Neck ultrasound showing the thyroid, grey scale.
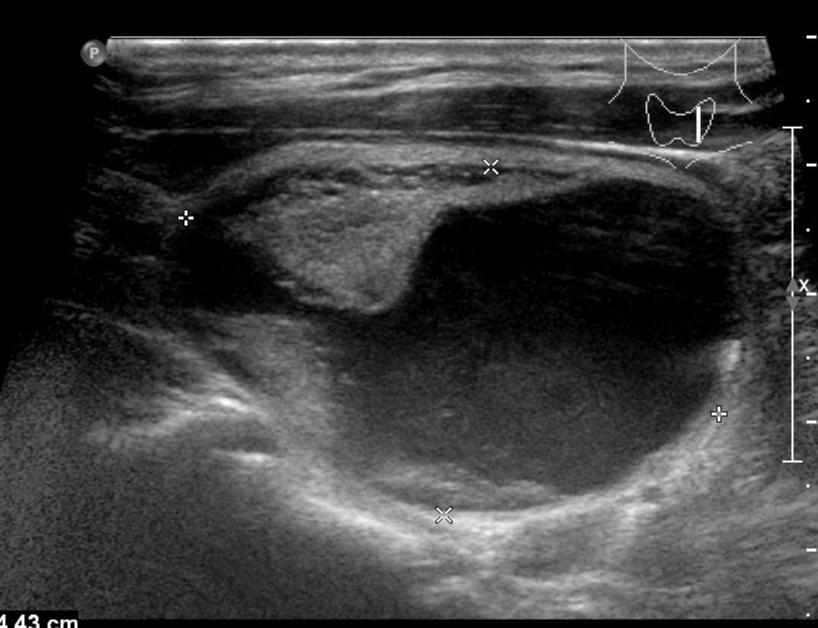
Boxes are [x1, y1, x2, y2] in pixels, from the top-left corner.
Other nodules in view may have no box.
The nodule is at [189, 133, 771, 514]. The biopsy-confirmed diagnosis is benign.